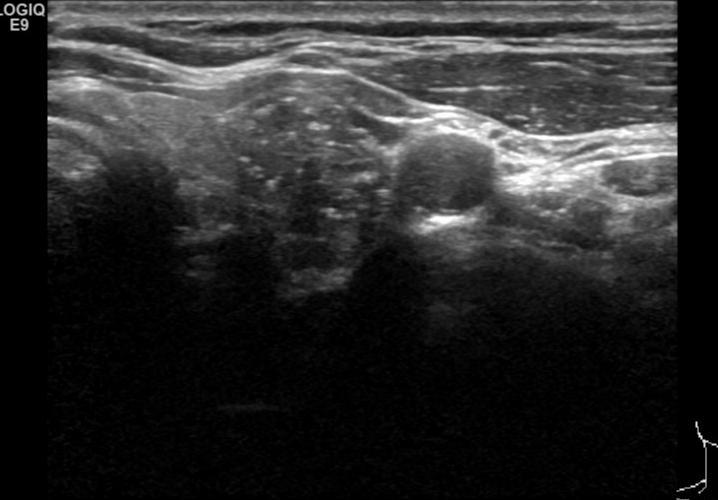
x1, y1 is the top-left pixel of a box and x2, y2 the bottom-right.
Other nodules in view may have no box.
B-mode thyroid ultrasound.
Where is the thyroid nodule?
(x1=200 y1=82 x2=402 y2=224)
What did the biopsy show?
Biopsy showed a malignant nodule.